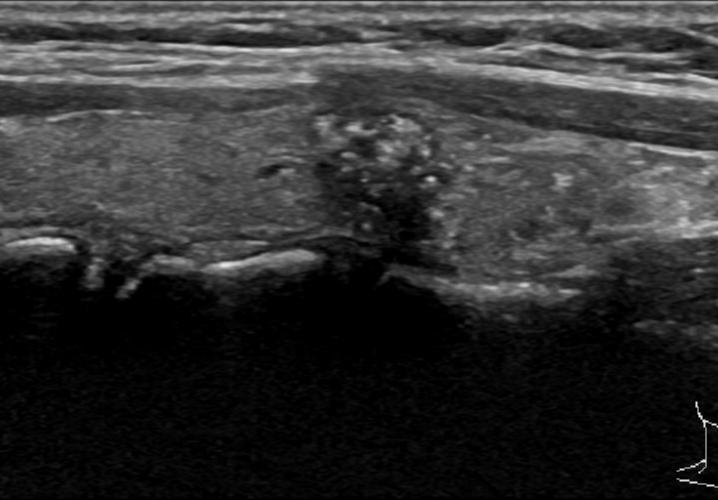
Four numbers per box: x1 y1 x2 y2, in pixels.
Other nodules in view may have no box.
Neck ultrasound showing the thyroid, grey scale.
Findings: Thyroid nodule at (303 107 456 225).
Pathology: Malignant.